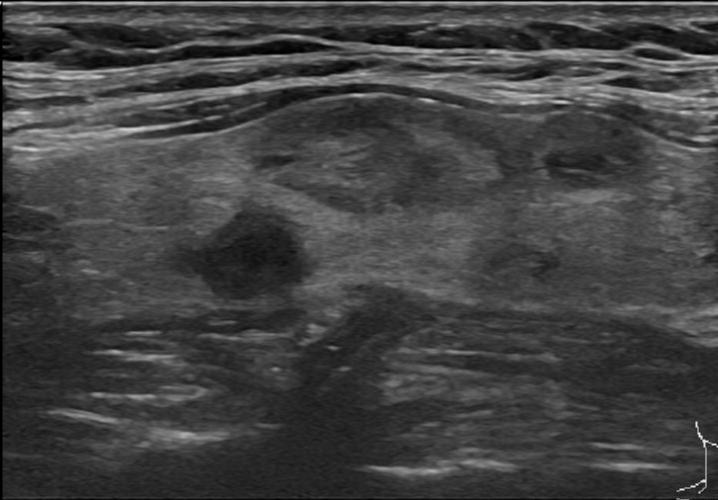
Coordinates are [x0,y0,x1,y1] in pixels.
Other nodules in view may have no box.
B-mode ultrasound of the thyroid.
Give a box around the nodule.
The nodule is at [240,96,518,218].
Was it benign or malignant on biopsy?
Benign on biopsy.